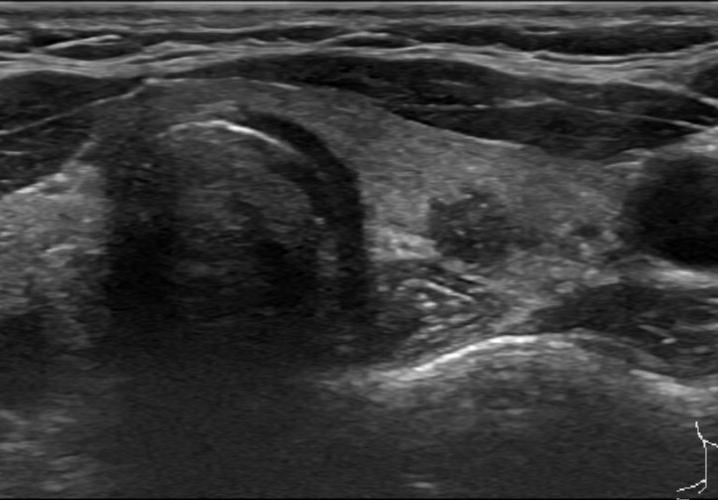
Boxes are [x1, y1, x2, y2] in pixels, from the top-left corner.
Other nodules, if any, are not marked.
B-mode ultrasound of the thyroid.
A thyroid nodule is seen at [424, 185, 535, 269]. Its width is about a sixth of the image's. Malignant on biopsy.